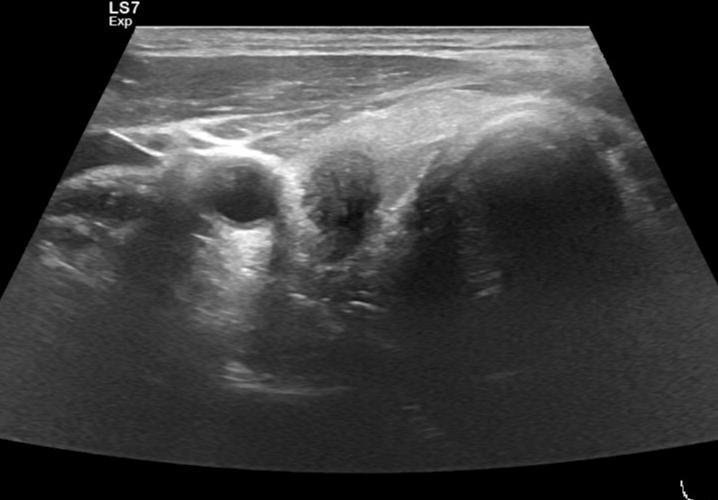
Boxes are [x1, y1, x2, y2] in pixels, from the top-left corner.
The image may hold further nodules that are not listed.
B-mode thyroid ultrasound.
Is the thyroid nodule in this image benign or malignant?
Malignant on biopsy.
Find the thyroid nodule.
At [300, 138, 386, 263].